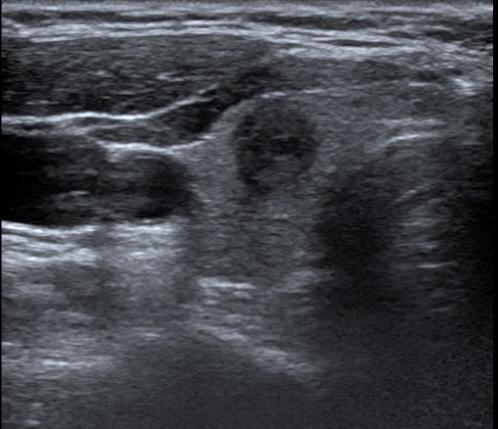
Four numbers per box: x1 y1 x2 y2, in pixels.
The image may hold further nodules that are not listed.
Neck ultrasound showing the thyroid, grey scale.
A nodule lies at (227 96 326 198). Its width is about a fifth of the image's. It was malignant on biopsy.